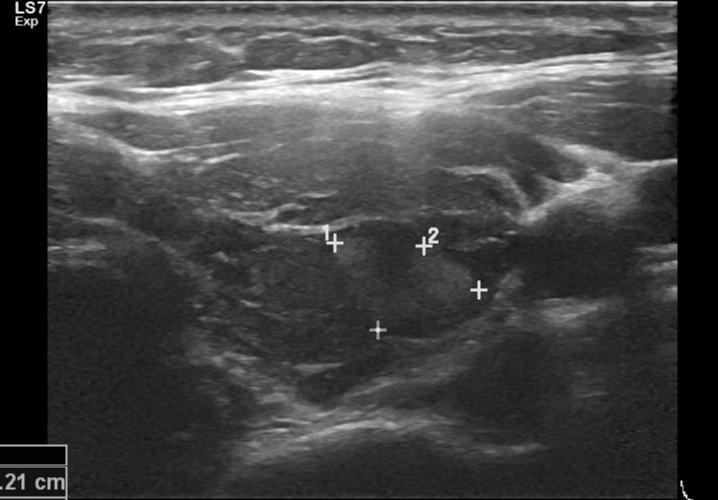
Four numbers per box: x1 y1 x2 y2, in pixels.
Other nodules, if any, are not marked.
Neck ultrasound showing the thyroid, grey scale.
Thyroid nodule at (321 236 476 328). Benign on biopsy.